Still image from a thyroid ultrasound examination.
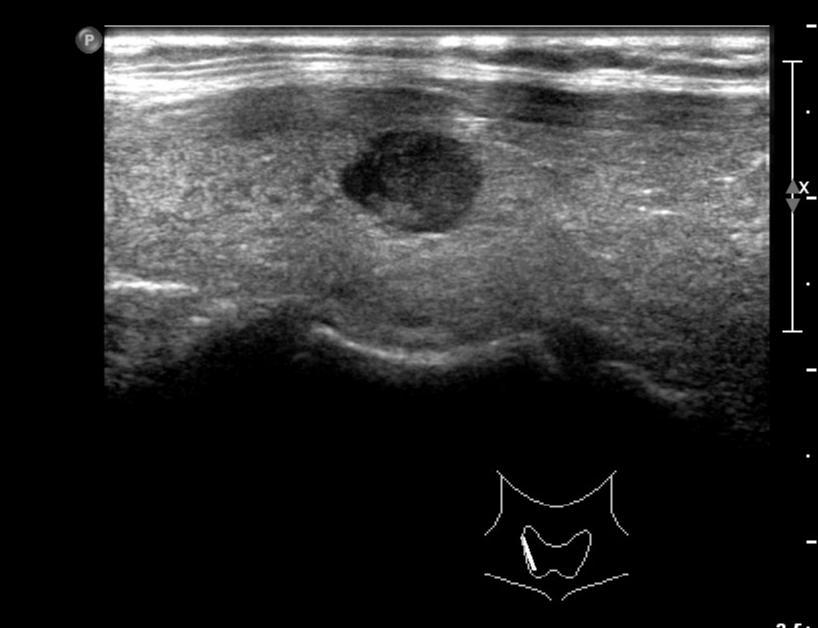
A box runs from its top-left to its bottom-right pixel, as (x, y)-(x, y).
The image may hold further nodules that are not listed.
Biopsy-proven malignant nodule at (331, 123)-(489, 245). Its width is about a fifth of the image's.